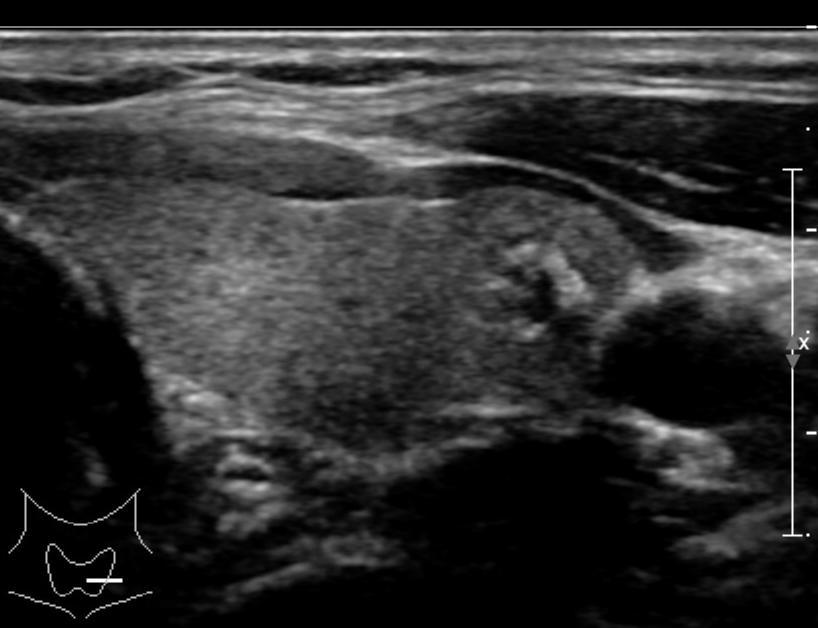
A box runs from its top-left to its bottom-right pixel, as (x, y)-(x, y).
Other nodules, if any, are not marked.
Ultrasound of the thyroid gland, two-dimensional grey-scale view.
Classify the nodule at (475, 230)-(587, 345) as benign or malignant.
Malignant on biopsy.